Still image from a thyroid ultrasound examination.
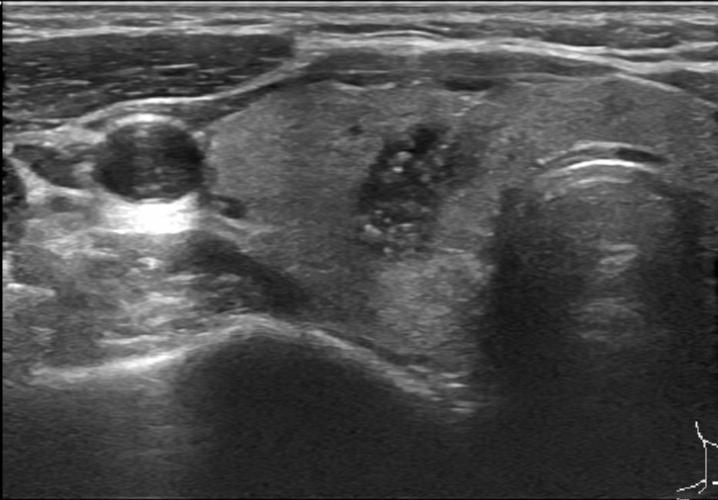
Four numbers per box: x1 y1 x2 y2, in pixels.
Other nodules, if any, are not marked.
Thyroid nodule at (350 112 463 263). Biopsy confirmed a malignant nodule.